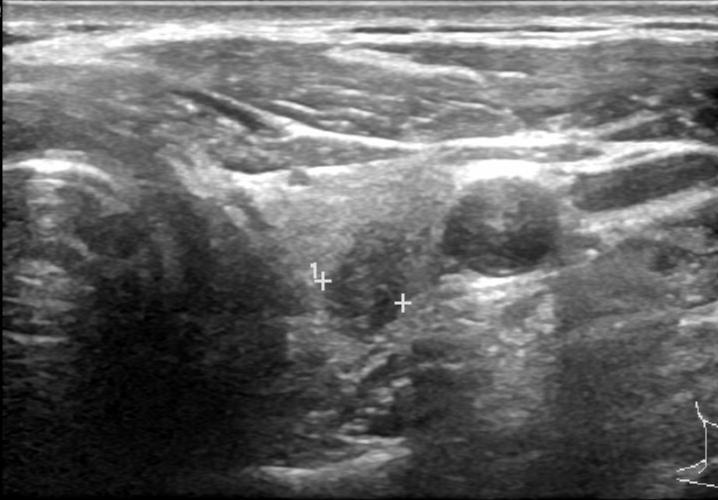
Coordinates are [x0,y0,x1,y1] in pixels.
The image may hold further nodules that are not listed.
This is a B-mode ultrasound image of the thyroid gland.
A nodule lies at [332,219,409,340]. Biopsy result: malignant.